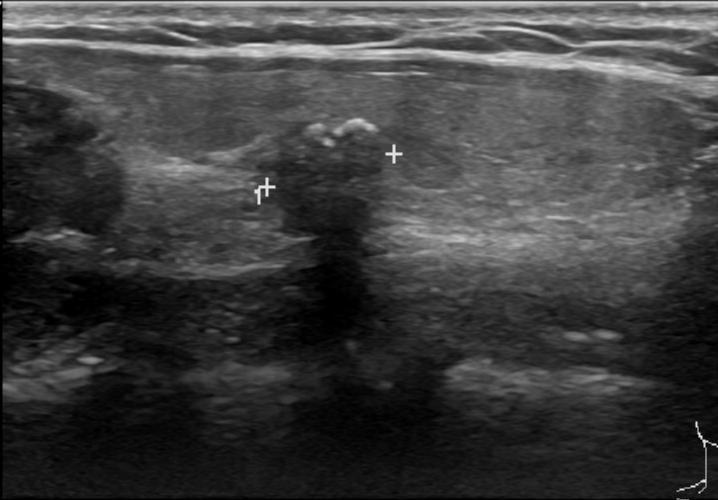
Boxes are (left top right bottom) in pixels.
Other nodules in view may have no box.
Still image from a thyroid ultrasound examination.
Pathology: malignant
Location: (267 111 386 196)